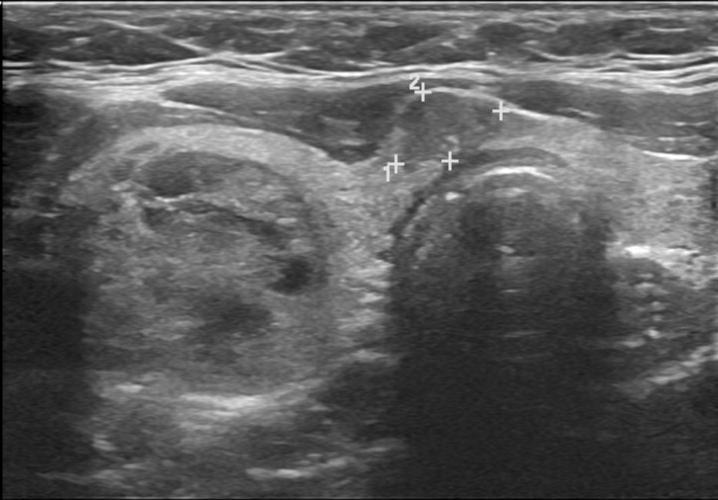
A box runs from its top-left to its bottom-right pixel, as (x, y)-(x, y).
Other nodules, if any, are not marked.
Neck ultrasound showing the thyroid, grey scale.
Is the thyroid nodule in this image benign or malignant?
Malignant.
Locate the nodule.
At (385, 99)-(513, 164).